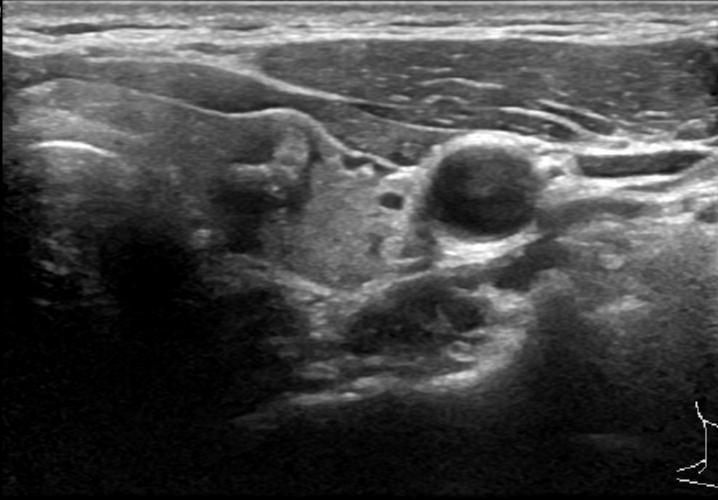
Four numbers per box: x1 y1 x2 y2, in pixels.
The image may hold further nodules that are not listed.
B-mode thyroid ultrasound.
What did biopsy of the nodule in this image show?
It was malignant on biopsy.
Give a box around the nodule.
(216 124 323 211)